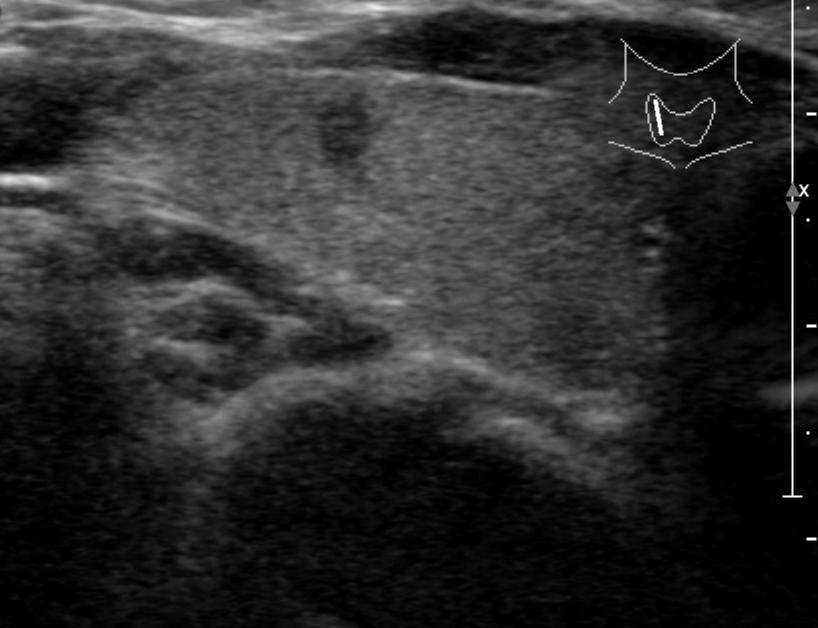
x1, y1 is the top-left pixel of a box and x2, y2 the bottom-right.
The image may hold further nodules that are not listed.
Neck ultrasound showing the thyroid, grey scale.
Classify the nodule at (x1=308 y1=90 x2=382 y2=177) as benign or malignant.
It was malignant on biopsy.